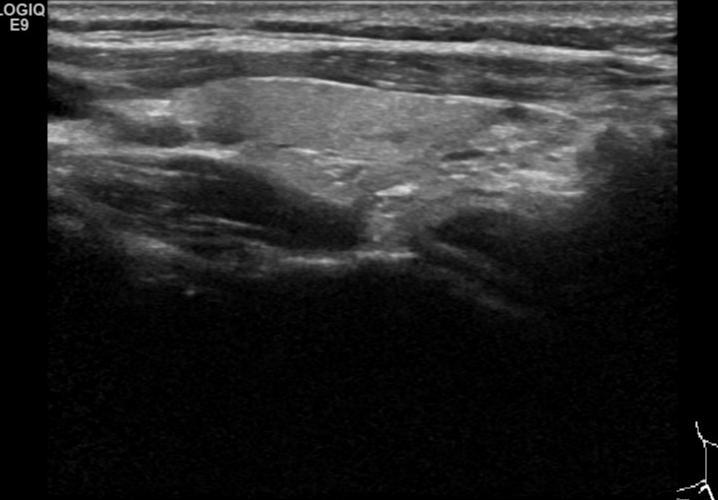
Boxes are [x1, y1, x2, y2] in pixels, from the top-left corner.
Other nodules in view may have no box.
This is a B-mode ultrasound image of the thyroid gland.
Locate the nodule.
The nodule is at [378, 119, 421, 151].
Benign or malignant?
It was benign on biopsy.